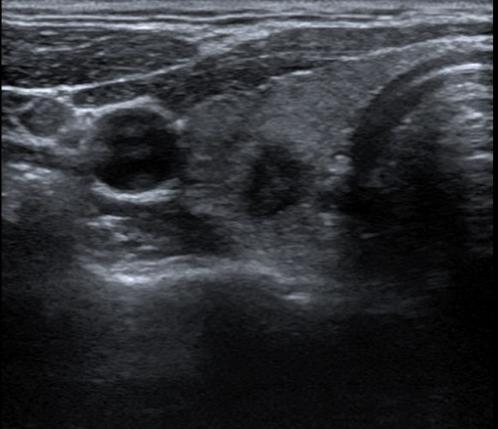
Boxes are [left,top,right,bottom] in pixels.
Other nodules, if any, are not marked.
Neck ultrasound showing the thyroid, grey scale.
A nodule lies at [226,137,330,236]. Biopsy confirmed a malignant nodule.